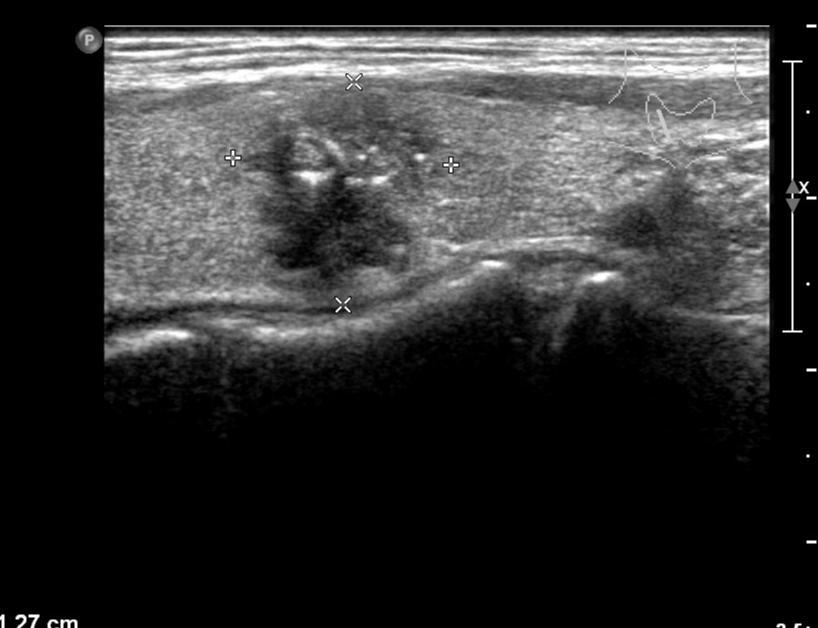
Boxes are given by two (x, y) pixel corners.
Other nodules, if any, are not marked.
Still image from a thyroid ultrasound examination.
There is a thyroid nodule at (242, 93)-(421, 301). The biopsy-confirmed diagnosis is malignant.